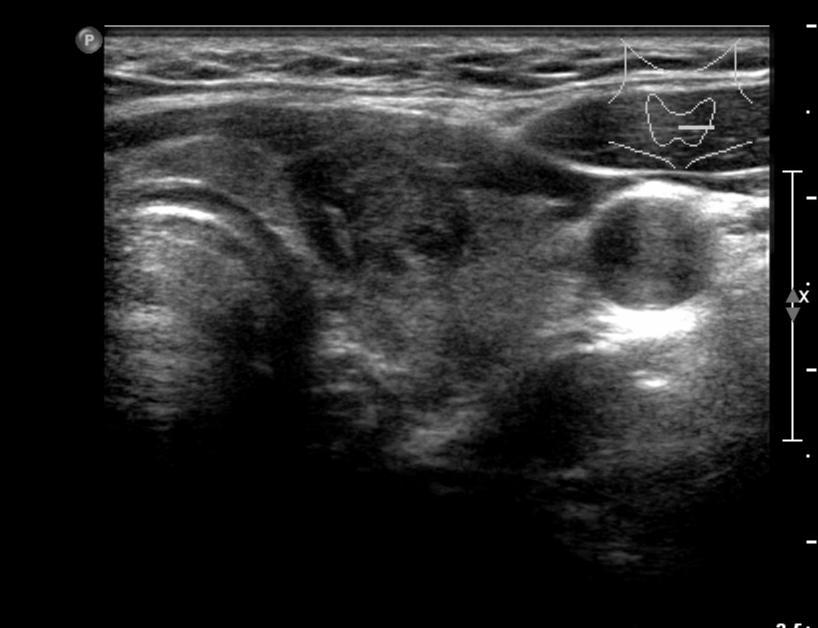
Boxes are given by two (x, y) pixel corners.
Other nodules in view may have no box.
B-mode ultrasound of the thyroid.
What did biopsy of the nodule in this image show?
Malignant on biopsy.
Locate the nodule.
At (274, 132)-(484, 303).